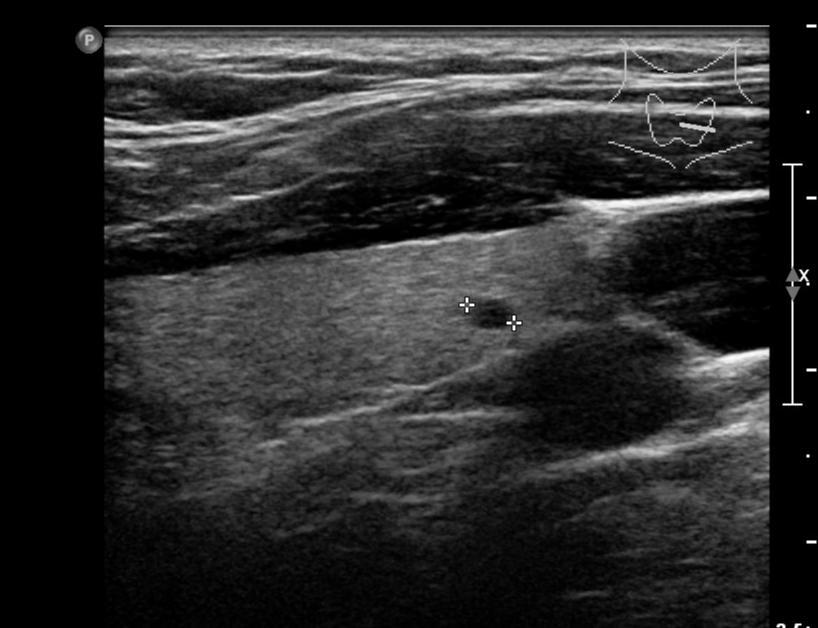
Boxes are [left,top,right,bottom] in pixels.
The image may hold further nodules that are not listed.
B-mode ultrasound of the thyroid.
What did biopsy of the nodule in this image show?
It was benign on biopsy.
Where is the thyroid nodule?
[455,293,519,329]